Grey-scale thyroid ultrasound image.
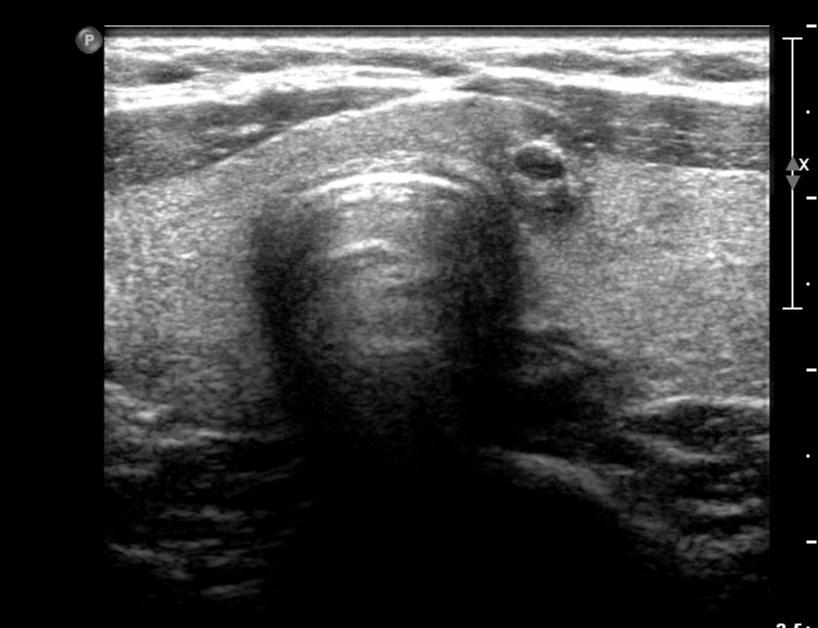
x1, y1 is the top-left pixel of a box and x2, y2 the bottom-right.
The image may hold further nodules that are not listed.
Nodule: (x1=493 y1=119 x2=571 y2=217)
Biopsy result: malignant